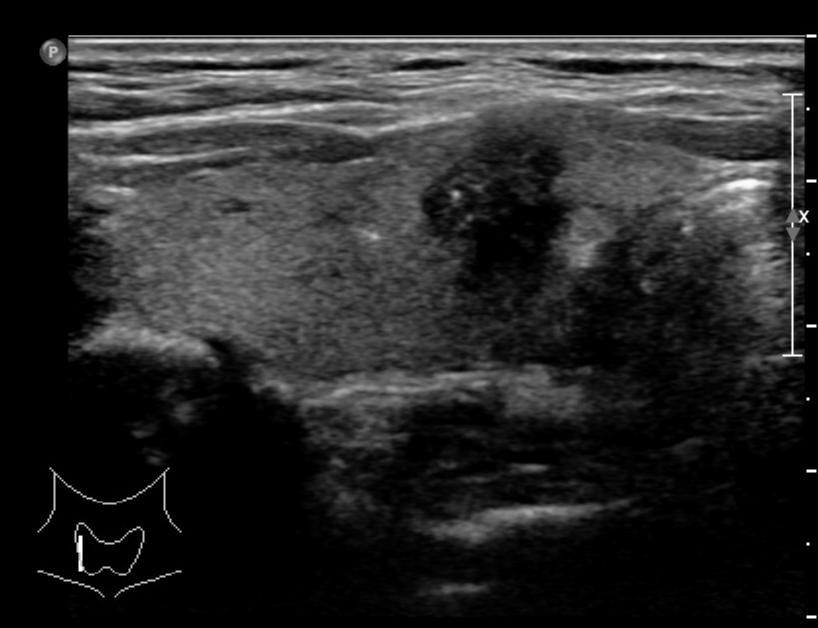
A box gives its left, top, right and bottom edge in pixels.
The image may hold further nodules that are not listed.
B-mode ultrasound of the thyroid.
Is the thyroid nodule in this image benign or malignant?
Malignant on biopsy.
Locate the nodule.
At [422, 120, 575, 265].